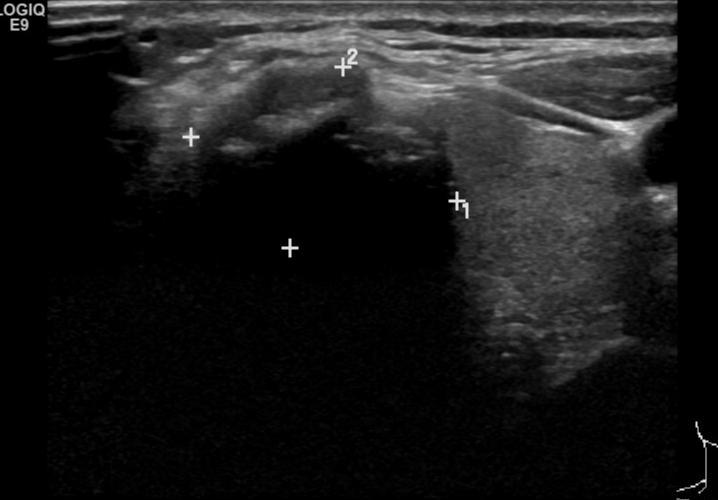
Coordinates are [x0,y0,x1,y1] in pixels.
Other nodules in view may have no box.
This is a B-mode ultrasound image of the thyroid gland.
Finding: There is a thyroid nodule at [187,66,452,235].
Outcome: Malignant nodule.